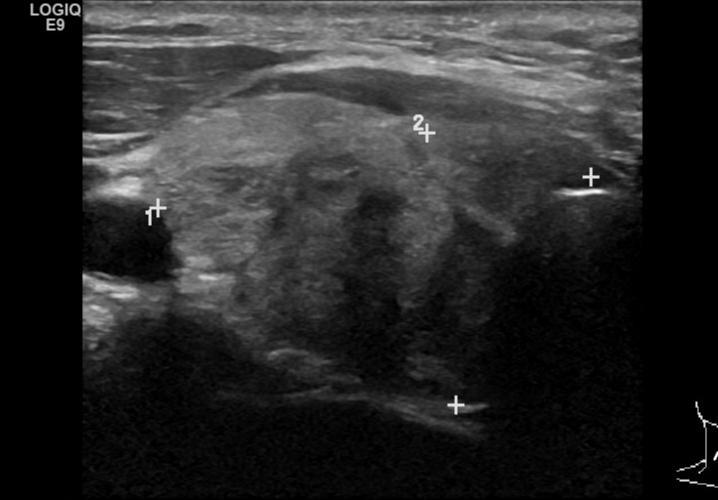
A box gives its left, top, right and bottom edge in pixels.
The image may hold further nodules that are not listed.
B-mode thyroid ultrasound.
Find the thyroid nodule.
The nodule is at [179, 135, 604, 409].
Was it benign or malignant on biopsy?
Benign on biopsy.